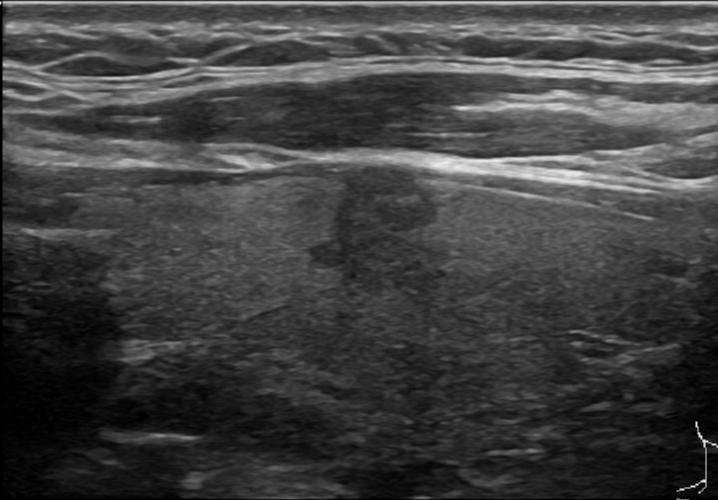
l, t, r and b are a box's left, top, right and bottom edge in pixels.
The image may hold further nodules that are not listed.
Grey-scale thyroid ultrasound image.
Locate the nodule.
The nodule is at (l=308, t=166, r=457, b=304).
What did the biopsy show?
Malignant on biopsy.